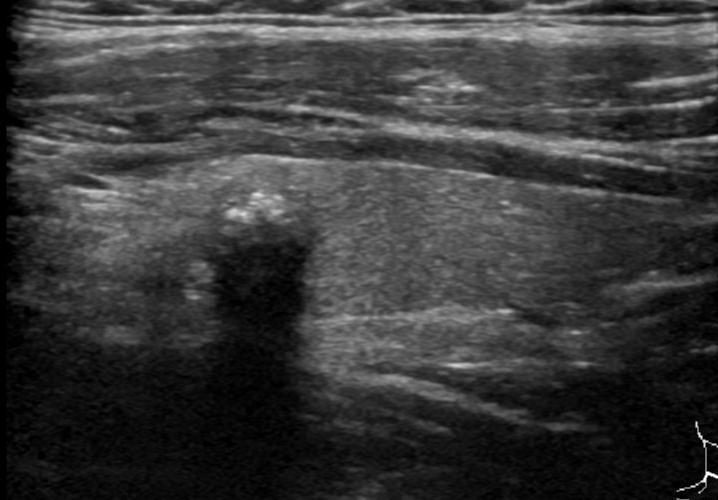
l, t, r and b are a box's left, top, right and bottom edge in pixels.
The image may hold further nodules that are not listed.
Ultrasound of the thyroid gland, two-dimensional grey-scale view.
nodule box: (l=201, t=171, r=329, b=258)
biopsy: malignant